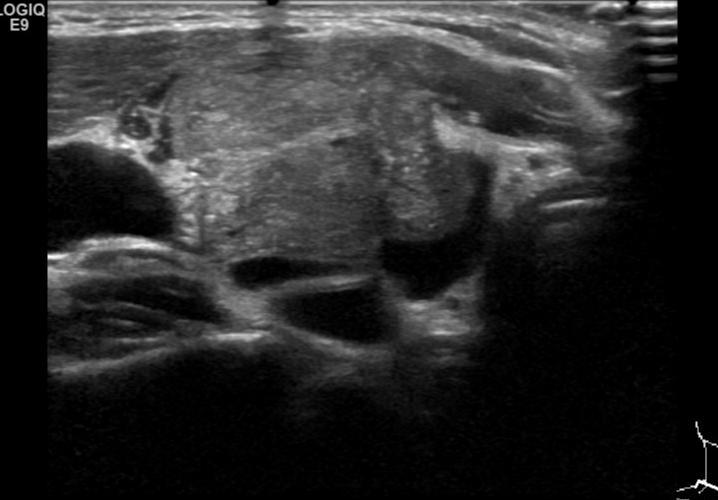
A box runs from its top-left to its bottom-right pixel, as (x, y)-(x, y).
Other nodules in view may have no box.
Thyroid sonogram, B-mode.
Location: (135, 30)-(570, 360)
Pathology: malignant